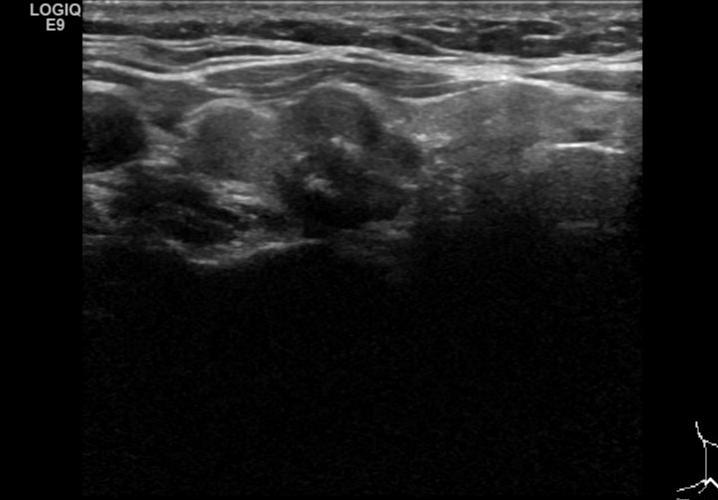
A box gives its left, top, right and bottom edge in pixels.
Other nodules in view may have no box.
Ultrasound of the thyroid gland, two-dimensional grey-scale view.
{"nodules": [{"box": [268, 76, 427, 236]}], "biopsy": "malignant"}